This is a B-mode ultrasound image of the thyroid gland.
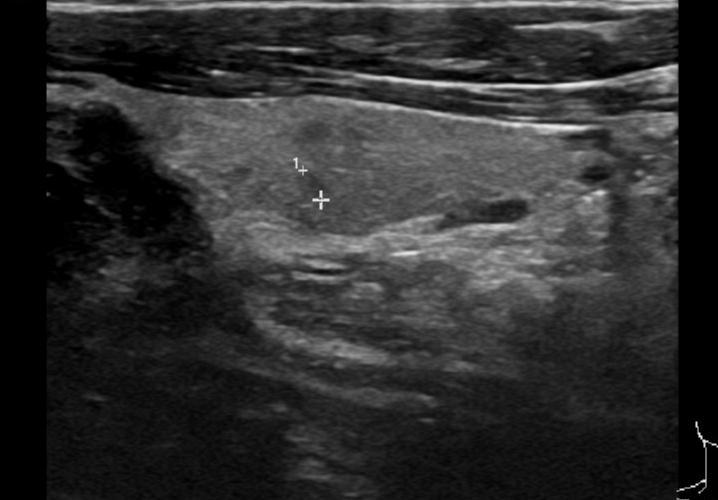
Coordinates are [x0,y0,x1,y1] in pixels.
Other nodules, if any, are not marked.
biopsy: benign
nodule box: [291,172,337,199]